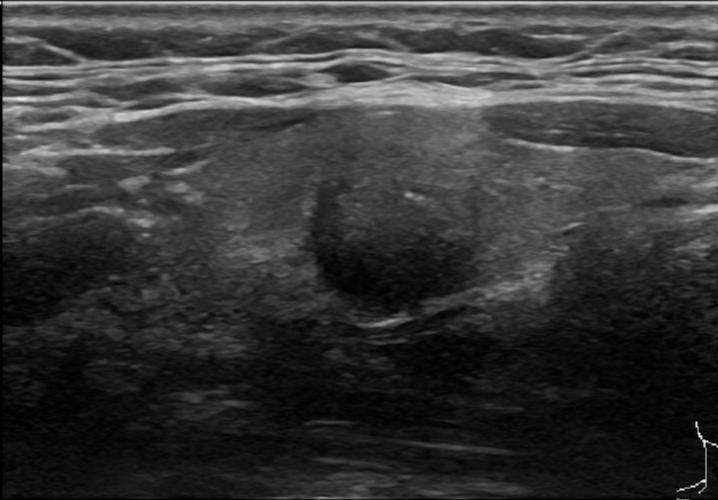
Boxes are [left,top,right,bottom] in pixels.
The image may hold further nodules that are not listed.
Neck ultrasound showing the thyroid, grey scale.
FINDINGS
A thyroid nodule is seen at [291,135,497,324].
BIOPSY
Malignant.